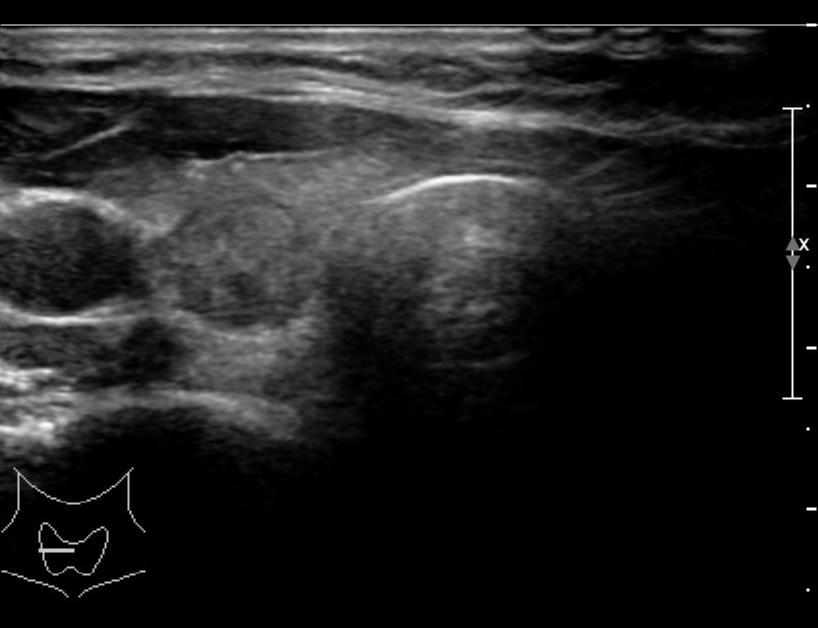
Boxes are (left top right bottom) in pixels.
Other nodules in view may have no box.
This is a B-mode ultrasound image of the thyroid gland.
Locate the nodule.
The nodule is at (149 179 327 332).
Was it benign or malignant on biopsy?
It was malignant on biopsy.